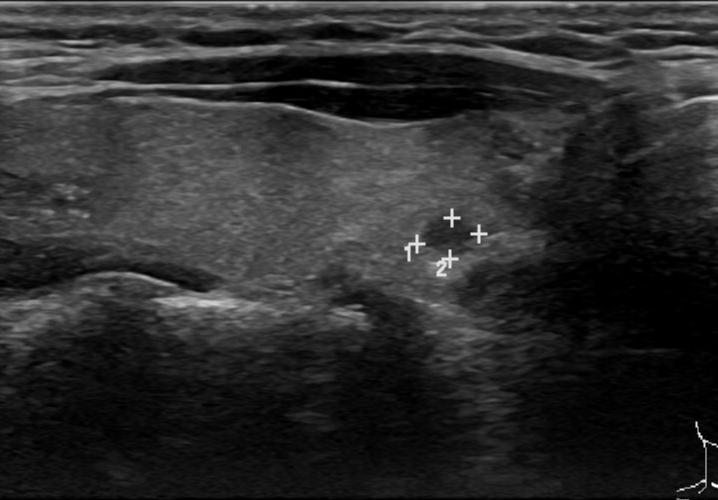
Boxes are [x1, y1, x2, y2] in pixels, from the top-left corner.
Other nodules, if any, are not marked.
B-mode thyroid ultrasound.
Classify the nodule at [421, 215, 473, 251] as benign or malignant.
It was benign on biopsy.